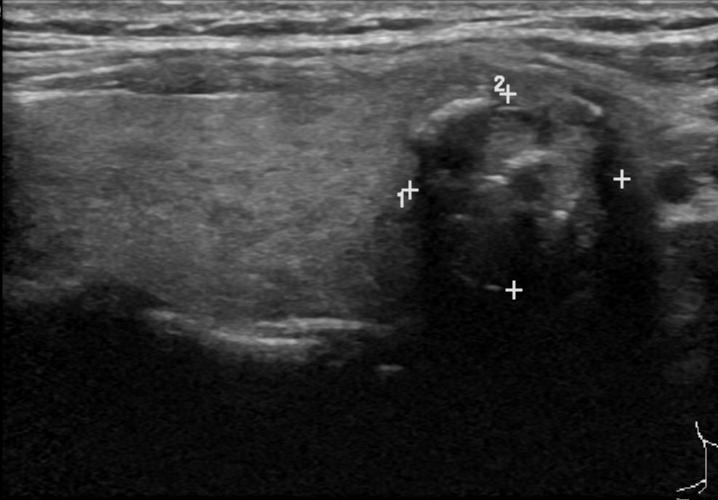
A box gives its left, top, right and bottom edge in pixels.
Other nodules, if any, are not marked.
B-mode ultrasound of the thyroid.
Biopsy-proven malignant nodule at [406, 95, 613, 280].